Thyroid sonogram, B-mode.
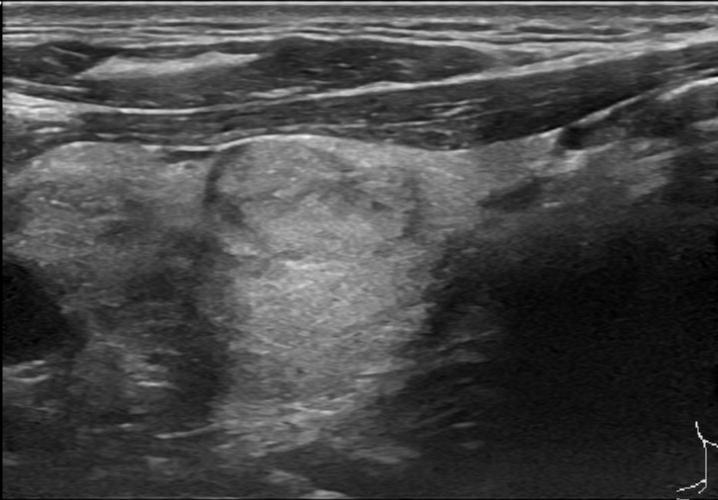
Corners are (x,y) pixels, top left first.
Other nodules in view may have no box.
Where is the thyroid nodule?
(202,134) to (427,264)
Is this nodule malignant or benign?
Benign.